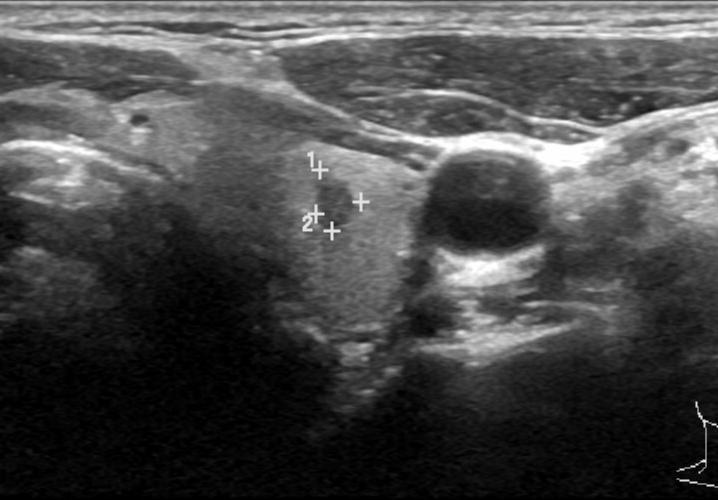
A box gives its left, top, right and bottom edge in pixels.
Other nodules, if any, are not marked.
B-mode ultrasound of the thyroid.
Malignant nodule (biopsy-confirmed): [309, 174, 357, 233]. It spans less than a tenth of the image width.